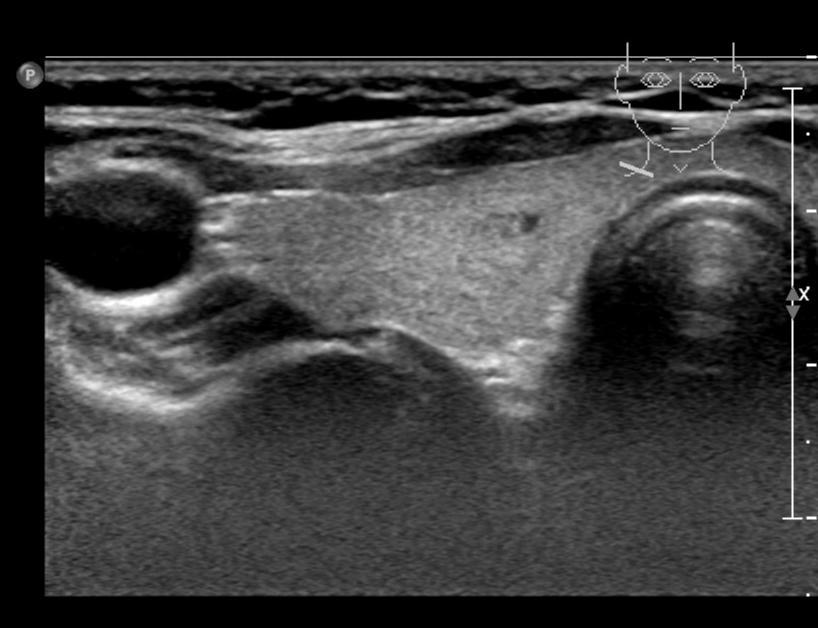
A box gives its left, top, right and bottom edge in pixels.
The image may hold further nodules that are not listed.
Grey-scale thyroid ultrasound image.
A thyroid nodule occupies [470, 201, 554, 250]. Biopsy result: benign.